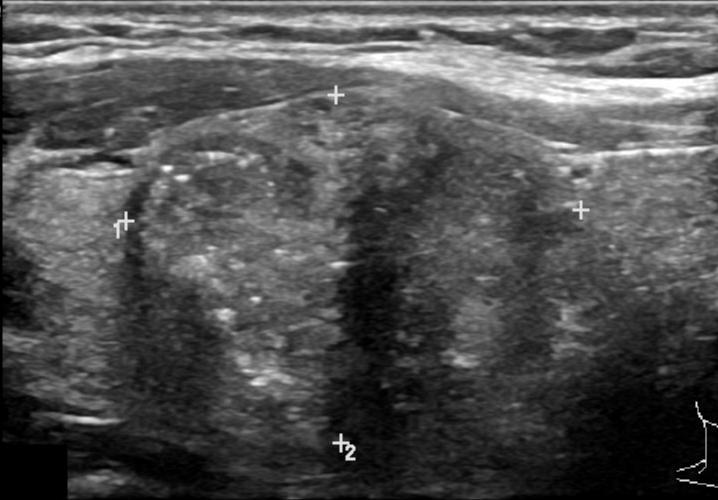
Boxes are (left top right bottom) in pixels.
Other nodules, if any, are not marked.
Still image from a thyroid ultrasound examination.
Ultrasound: A thyroid nodule occupies (135 102 566 432).
Biopsy: Malignant.